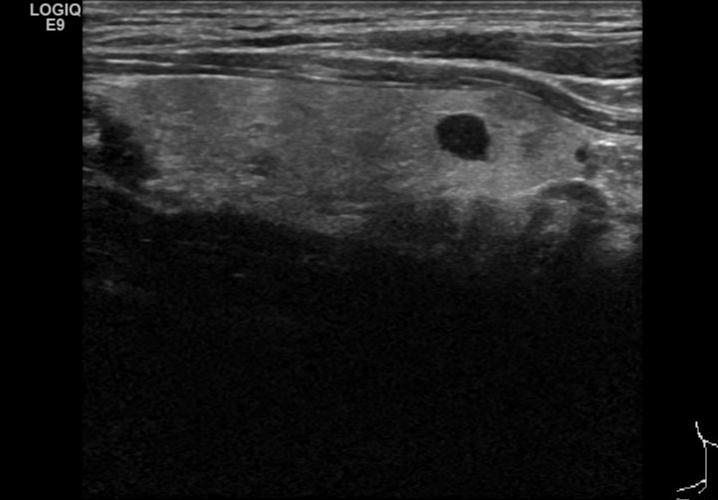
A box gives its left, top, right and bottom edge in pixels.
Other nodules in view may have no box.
B-mode thyroid ultrasound.
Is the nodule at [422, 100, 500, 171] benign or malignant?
Benign on biopsy.